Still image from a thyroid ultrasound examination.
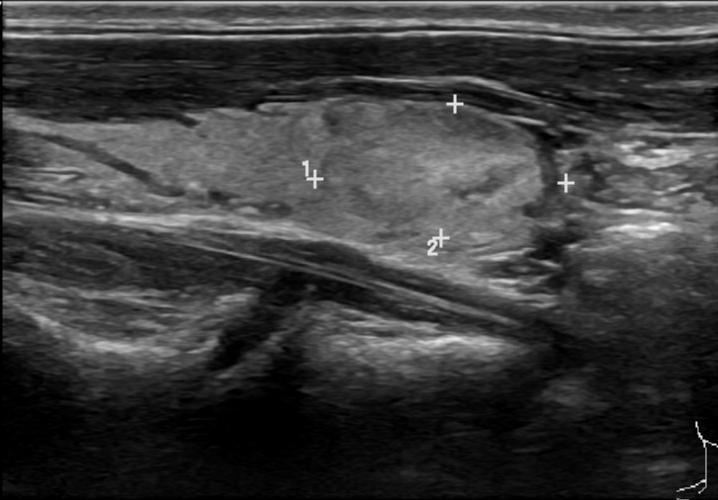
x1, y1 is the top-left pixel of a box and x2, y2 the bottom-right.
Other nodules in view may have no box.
Findings: A nodule lies at (x1=313 y1=87 x2=553 y2=228).
Pathology: Benign.